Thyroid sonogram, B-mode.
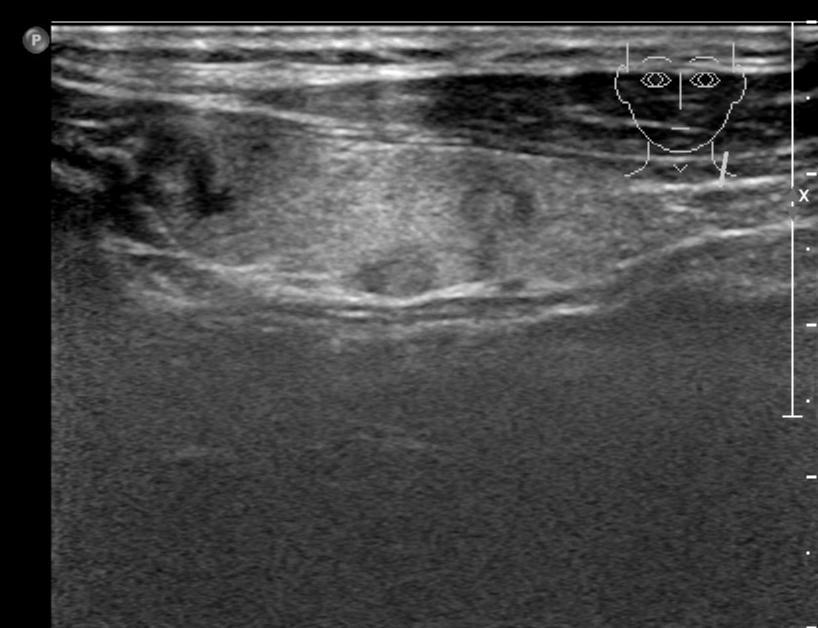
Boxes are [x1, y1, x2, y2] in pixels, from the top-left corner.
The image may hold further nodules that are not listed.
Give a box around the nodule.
The nodule is at [455, 167, 546, 242].
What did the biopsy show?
It was malignant on biopsy.